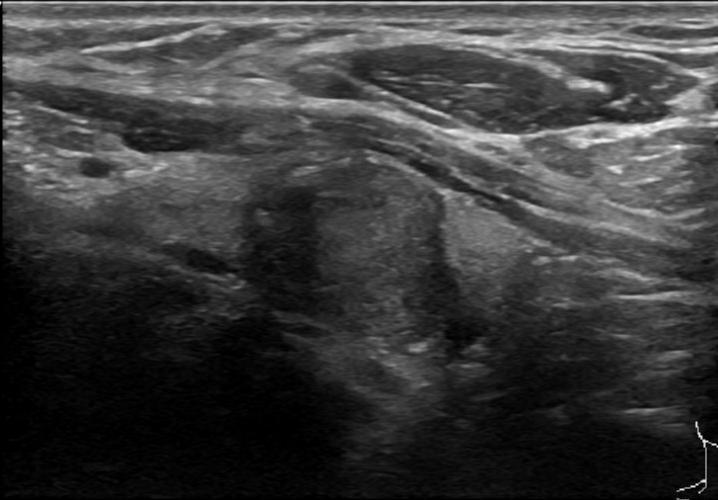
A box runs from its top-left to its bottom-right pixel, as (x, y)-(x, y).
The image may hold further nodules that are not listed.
Still image from a thyroid ultrasound examination.
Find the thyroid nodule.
At (229, 147)-(457, 343).
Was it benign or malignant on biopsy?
Malignant.